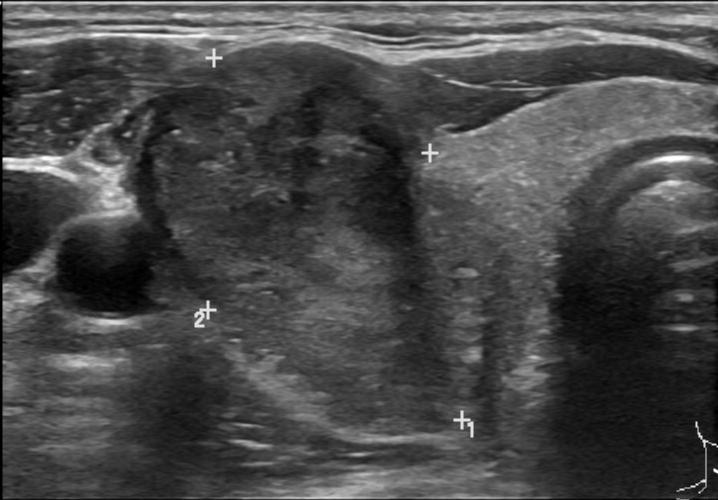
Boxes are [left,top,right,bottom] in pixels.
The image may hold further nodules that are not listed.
Still image from a thyroid ultrasound examination.
{"nodules": [{"box": [142,54,488,432]}], "biopsy": "malignant"}